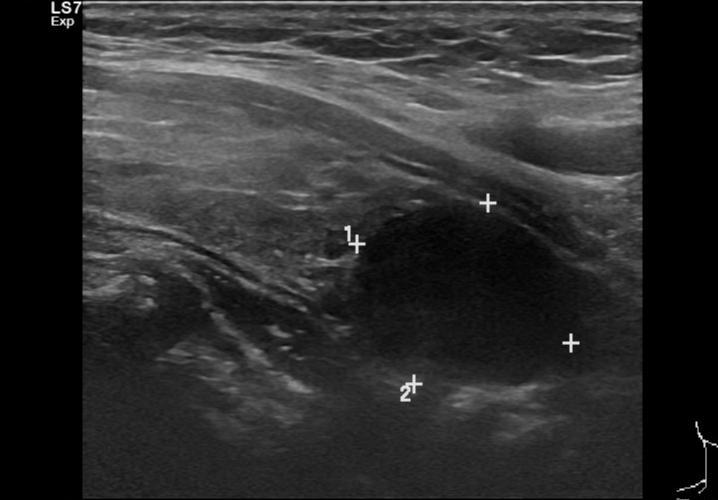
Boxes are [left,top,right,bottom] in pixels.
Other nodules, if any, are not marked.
Still image from a thyroid ultrasound examination.
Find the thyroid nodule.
[343,206,574,374]
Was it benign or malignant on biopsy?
It was benign on biopsy.